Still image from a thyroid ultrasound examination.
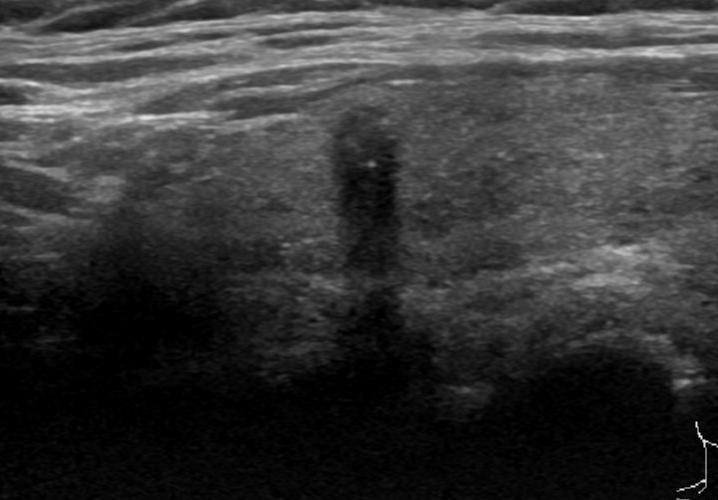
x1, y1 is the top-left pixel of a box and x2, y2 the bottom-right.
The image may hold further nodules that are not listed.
Location: (x1=325 y1=100 x2=412 y2=188)
Pathology: malignant